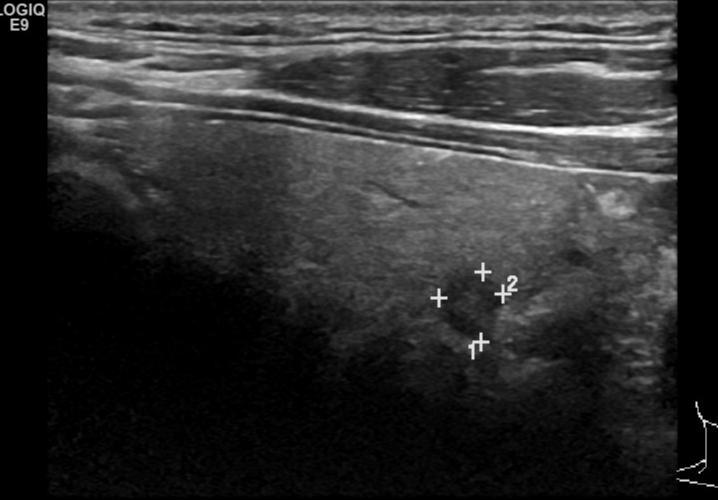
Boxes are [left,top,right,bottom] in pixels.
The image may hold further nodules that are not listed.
Still image from a thyroid ultrasound examination.
nodule box: [440,271,504,341]
biopsy: malignant